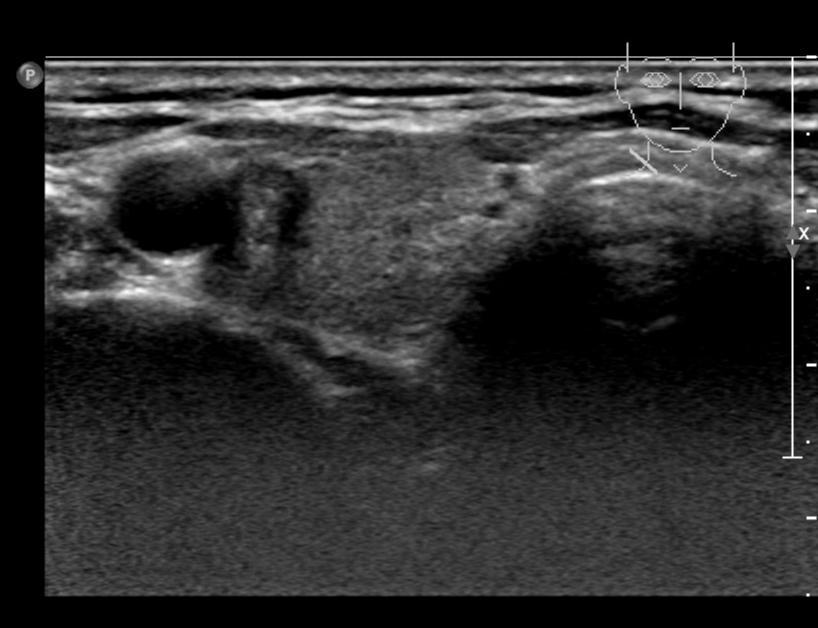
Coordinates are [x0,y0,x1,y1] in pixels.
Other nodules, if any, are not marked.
B-mode thyroid ultrasound.
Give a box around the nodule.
[226,150,316,265]
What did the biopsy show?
Malignant on biopsy.